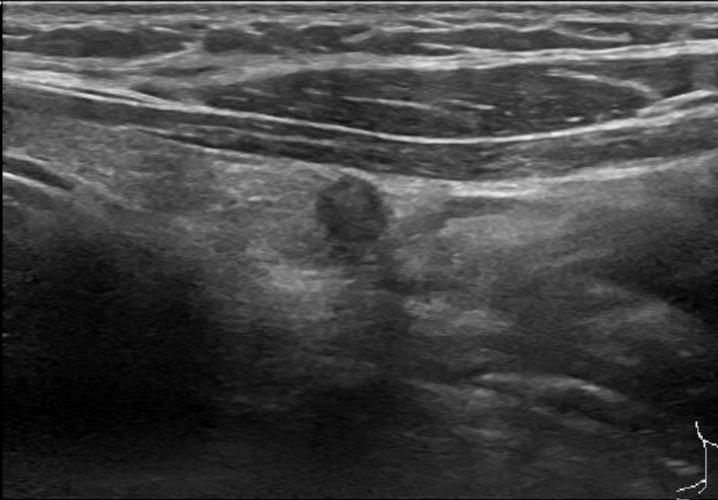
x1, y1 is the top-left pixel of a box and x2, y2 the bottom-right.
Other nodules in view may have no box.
B-mode thyroid ultrasound.
FINDINGS
Thyroid nodule at (x1=302 y1=162 x2=390 y2=247). It spans about an eighth of the image width.
BIOPSY
Malignant.